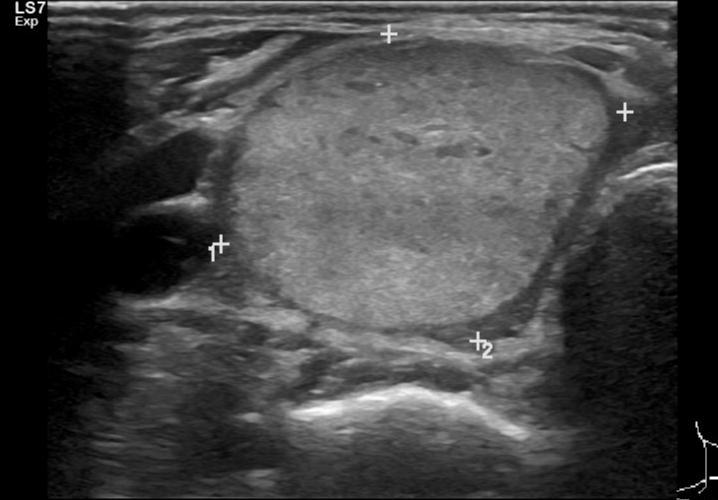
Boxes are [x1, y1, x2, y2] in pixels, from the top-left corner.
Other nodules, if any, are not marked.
B-mode ultrasound of the thyroid.
A thyroid nodule is seen at [212, 38, 619, 345]. It spans about three fifths of the image width. Benign on biopsy.